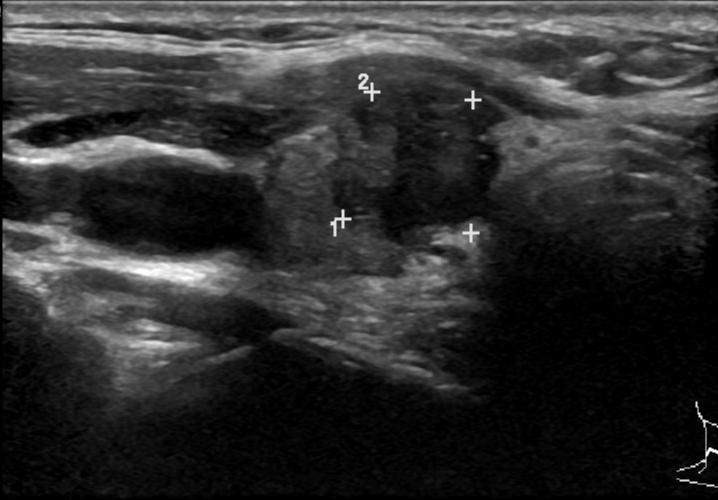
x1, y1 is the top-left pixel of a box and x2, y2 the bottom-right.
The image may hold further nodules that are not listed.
This is a B-mode ultrasound image of the thyroid gland.
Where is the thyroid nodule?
The nodule is at (x1=316 y1=88 x2=504 y2=244).
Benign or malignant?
Malignant.